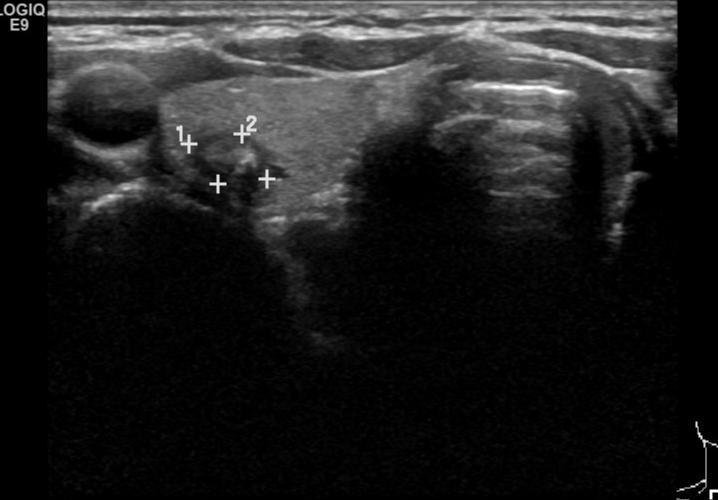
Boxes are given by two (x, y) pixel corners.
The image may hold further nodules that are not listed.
Still image from a thyroid ultrasound examination.
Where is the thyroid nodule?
The nodule is at (187, 129)-(271, 190).
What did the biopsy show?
Biopsy showed a malignant nodule.